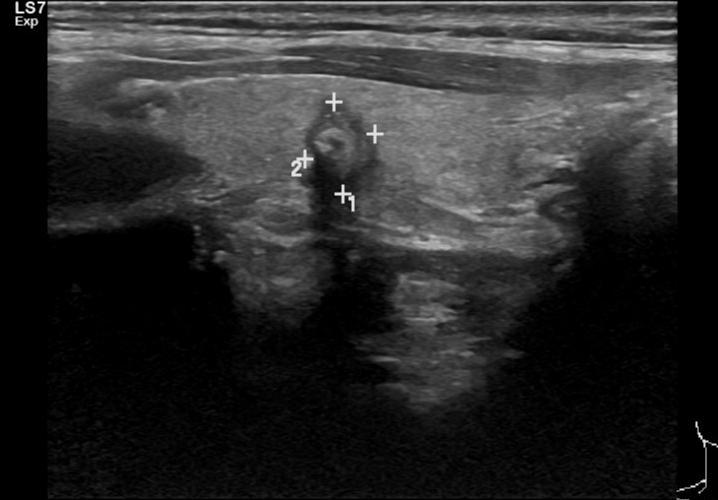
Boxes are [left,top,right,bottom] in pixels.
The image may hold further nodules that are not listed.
B-mode ultrasound of the thyroid.
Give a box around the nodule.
At [303,105,374,187].
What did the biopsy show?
Malignant on biopsy.